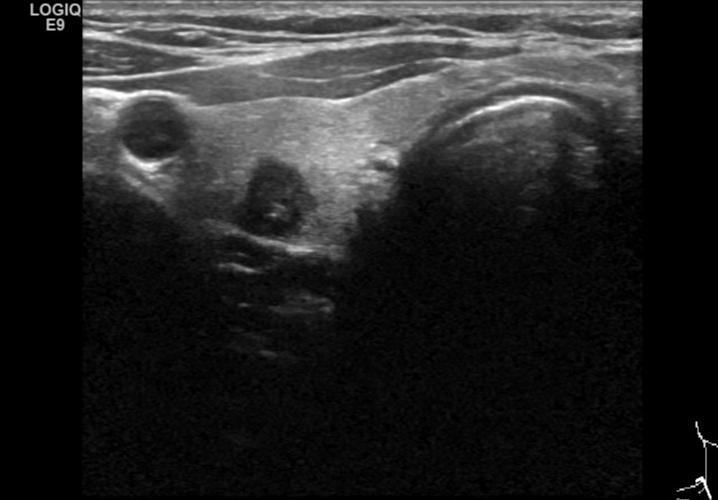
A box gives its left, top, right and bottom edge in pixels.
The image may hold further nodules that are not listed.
B-mode thyroid ultrasound.
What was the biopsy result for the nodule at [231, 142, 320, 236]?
Malignant.